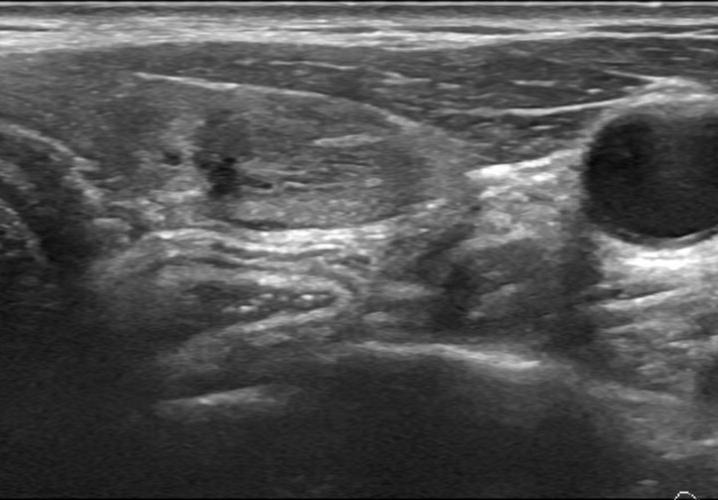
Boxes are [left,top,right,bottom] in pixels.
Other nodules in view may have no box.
B-mode ultrasound of the thyroid.
A nodule lies at [183,106,260,208]. Biopsy showed it to be malignant.